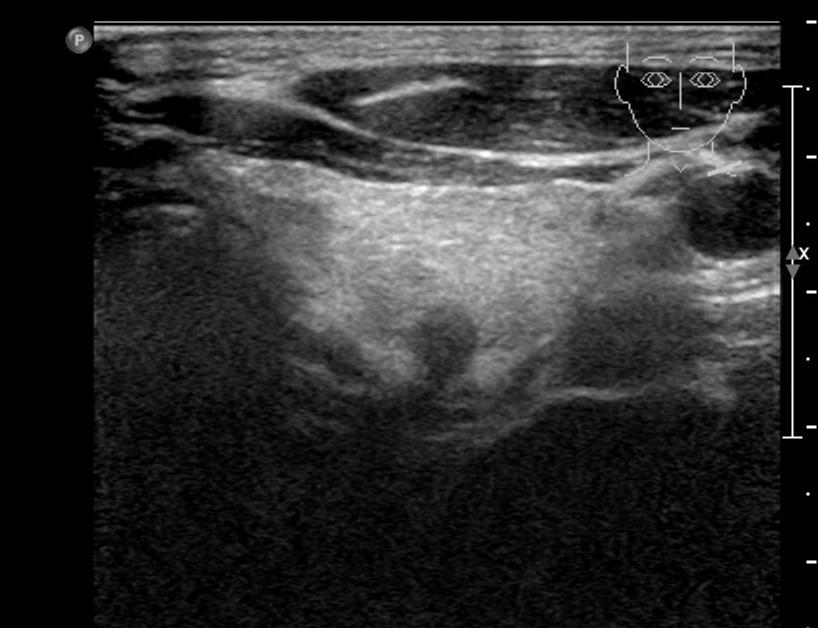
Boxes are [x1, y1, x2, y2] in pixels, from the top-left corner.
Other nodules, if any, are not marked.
Neck ultrasound showing the thyroid, grey scale.
Thyroid nodule at [402, 289, 485, 386]. Biopsy showed it to be malignant.